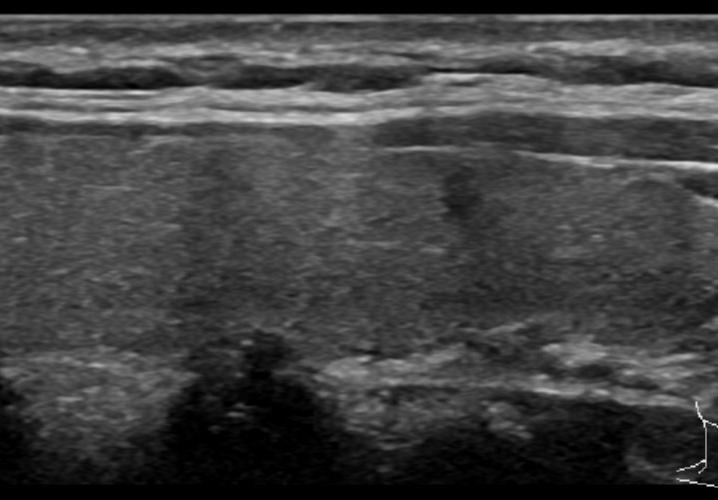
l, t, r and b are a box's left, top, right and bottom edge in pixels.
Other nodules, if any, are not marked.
This is a B-mode ultrasound image of the thyroid gland.
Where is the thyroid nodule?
The nodule is at (l=437, t=157, r=496, b=226).
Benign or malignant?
Biopsy showed a malignant nodule.